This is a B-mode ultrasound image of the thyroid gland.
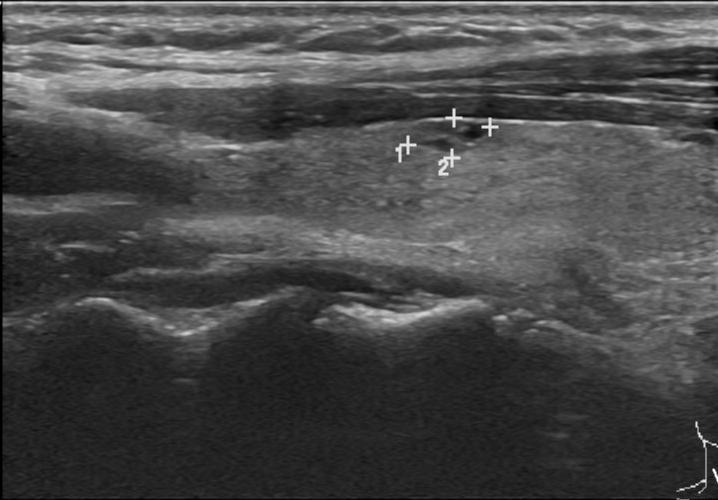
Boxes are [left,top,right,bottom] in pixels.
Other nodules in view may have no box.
{"nodules": [{"box": [406,119,487,153]}], "biopsy": "benign"}